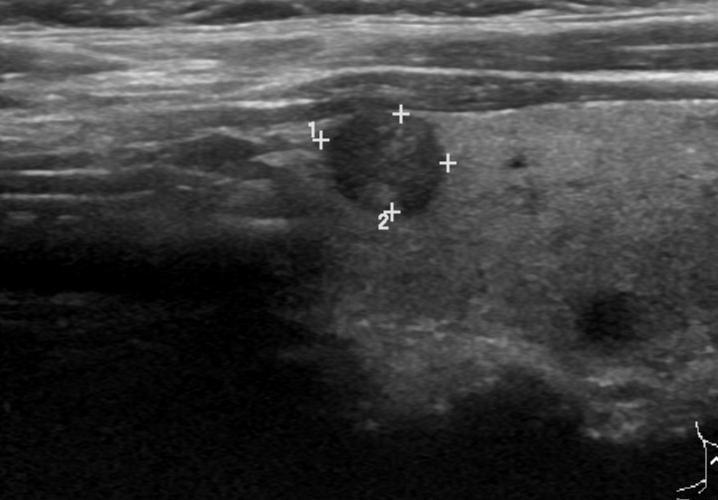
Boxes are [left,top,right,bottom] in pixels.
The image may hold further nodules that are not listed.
This is a B-mode ultrasound image of the thyroid gland.
Malignant nodule (biopsy-confirmed): [321,107,445,222].